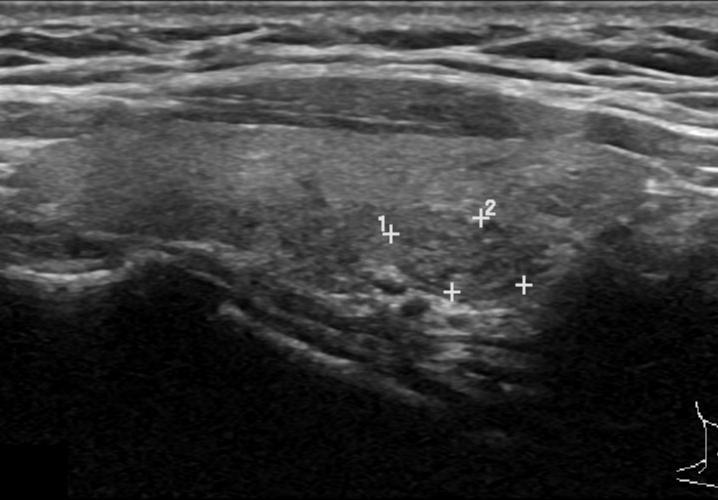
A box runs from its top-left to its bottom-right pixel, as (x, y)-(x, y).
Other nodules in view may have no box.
Neck ultrasound showing the thyroid, grey scale.
Thyroid nodule at (393, 201)-(521, 297). Its width is about a sixth of the image's. Benign on biopsy.